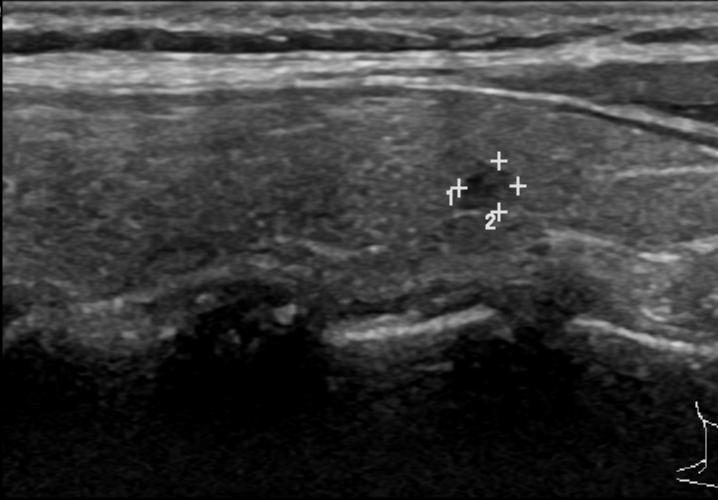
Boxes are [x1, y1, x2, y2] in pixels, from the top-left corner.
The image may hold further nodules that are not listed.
Thyroid sonogram, B-mode.
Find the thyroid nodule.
[465, 166, 516, 211]
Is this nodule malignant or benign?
It was malignant on biopsy.